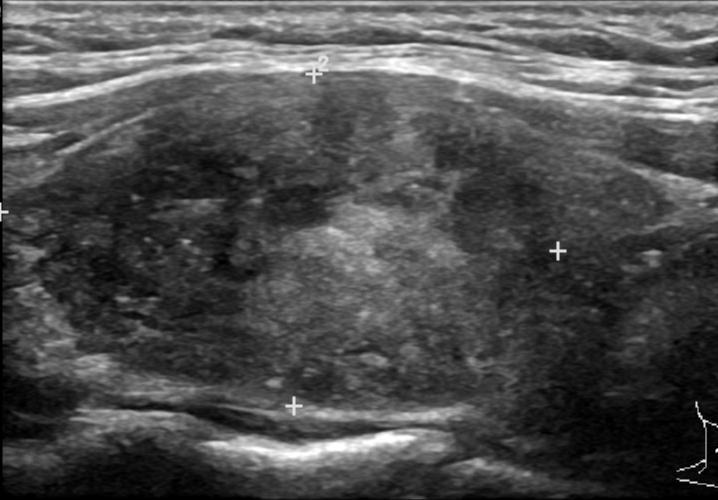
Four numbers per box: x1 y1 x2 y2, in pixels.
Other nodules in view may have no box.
This is a B-mode ultrasound image of the thyroid gland.
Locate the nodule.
The nodule is at (15 67 571 419).
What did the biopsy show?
Malignant.